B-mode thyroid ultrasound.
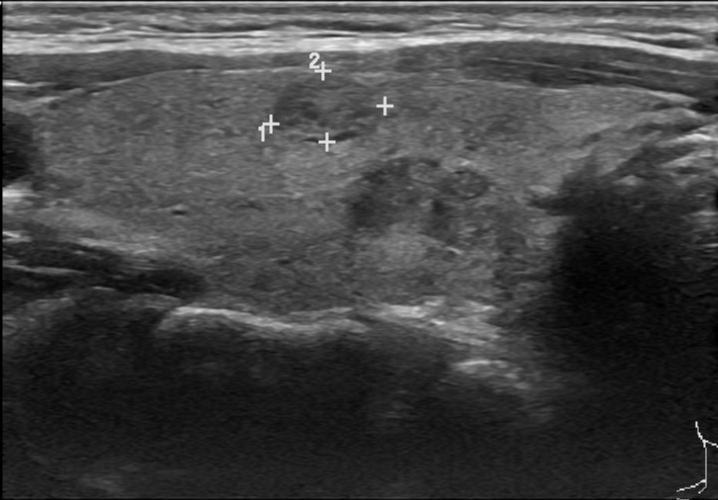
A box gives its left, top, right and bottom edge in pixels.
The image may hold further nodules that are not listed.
Biopsy-proven benign nodule at [268, 70, 386, 148]. It spans about a sixth of the image width.